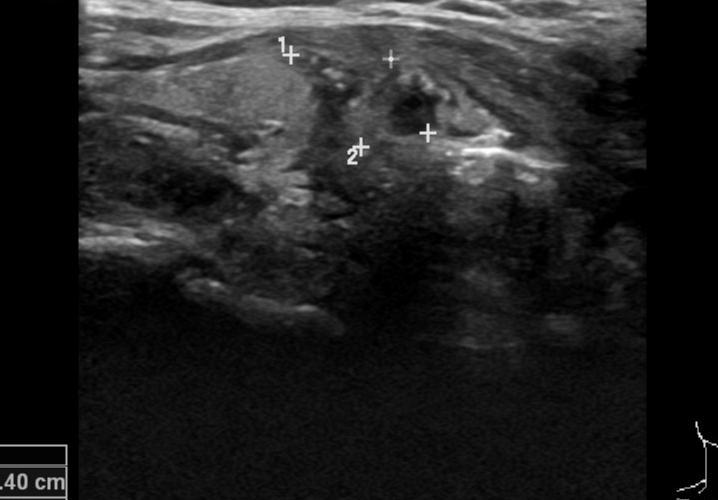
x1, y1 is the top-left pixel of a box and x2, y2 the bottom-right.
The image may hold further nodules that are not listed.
B-mode thyroid ultrasound.
Thyroid nodule at (x1=297 y1=47 x2=426 y2=135). Biopsy showed it to be malignant.